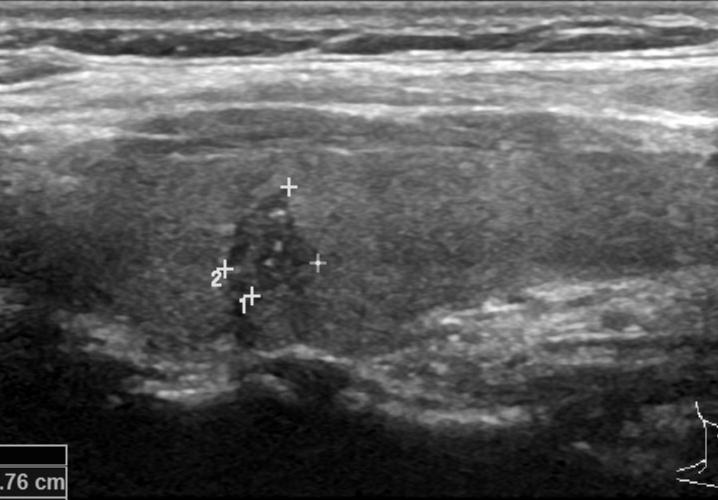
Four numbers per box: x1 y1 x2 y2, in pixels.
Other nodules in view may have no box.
This is a B-mode ultrasound image of the thyroid gland.
A thyroid nodule is seen at (224 184 307 294). Its width is about an eighth of the image's. Malignant on biopsy.